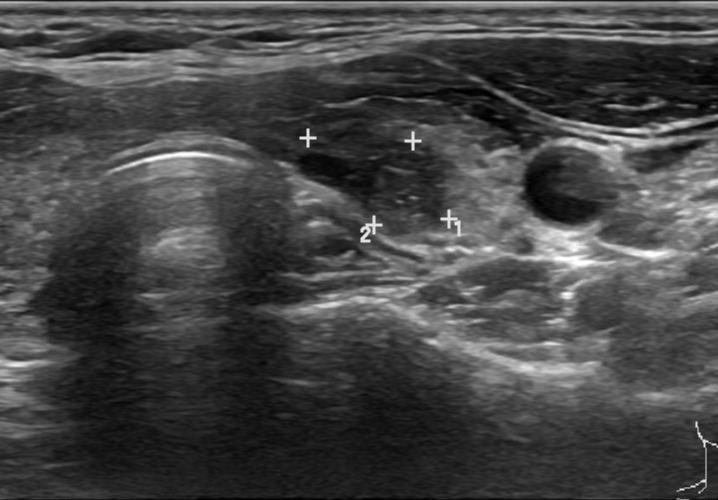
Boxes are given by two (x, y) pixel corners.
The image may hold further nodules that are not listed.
Thyroid sonogram, B-mode.
At (307, 114)-(454, 235) there is a thyroid nodule that proved malignant on biopsy.